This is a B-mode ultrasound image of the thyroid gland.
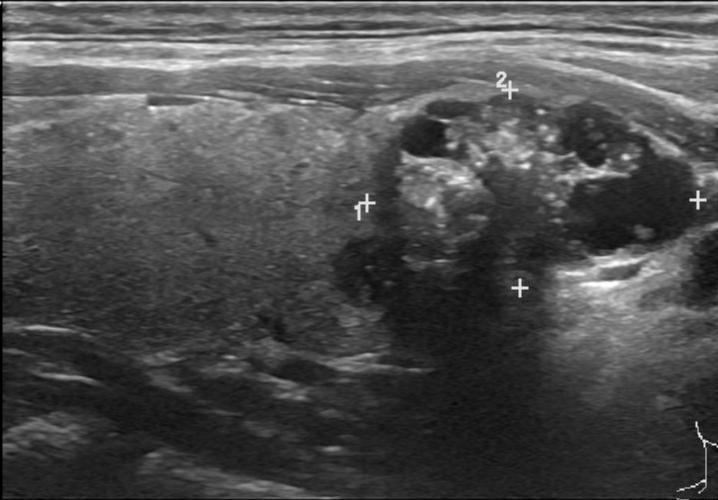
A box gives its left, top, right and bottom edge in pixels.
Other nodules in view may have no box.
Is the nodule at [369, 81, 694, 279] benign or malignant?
Malignant on biopsy.